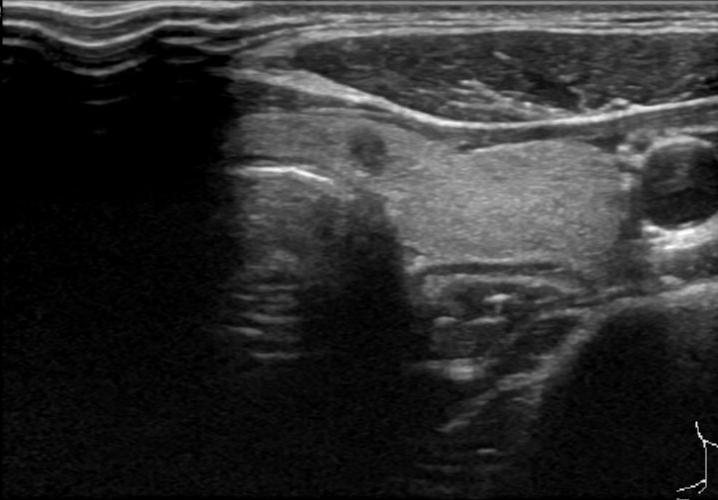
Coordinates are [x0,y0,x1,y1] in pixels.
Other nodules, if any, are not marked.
Neck ultrasound showing the thyroid, grey scale.
Ultrasound: A thyroid nodule occupies [342,115,395,189].
Biopsy: Malignant nodule.